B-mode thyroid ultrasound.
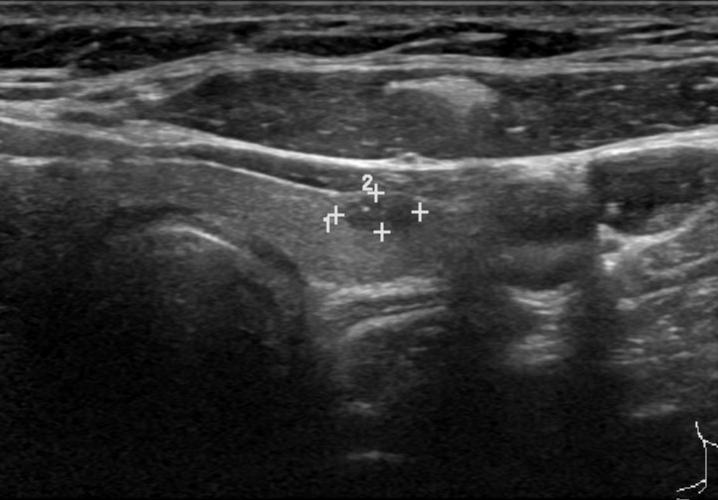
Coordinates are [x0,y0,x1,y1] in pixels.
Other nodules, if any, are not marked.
A thyroid nodule occupies [337,198,418,230]. Its width is about an eighth of the image's. Benign on biopsy.